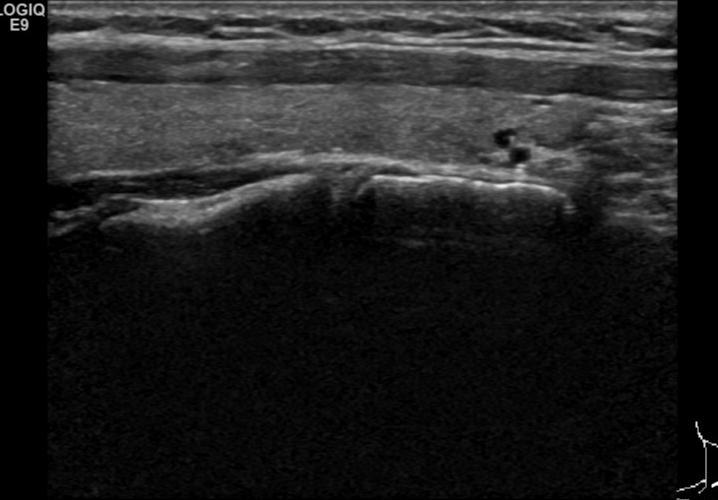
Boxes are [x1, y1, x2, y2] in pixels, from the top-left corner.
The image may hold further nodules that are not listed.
Ultrasound of the thyroid gland, two-dimensional grey-scale view.
A nodule lies at [483, 123, 520, 153]. Its width is under a tenth of the image's. Biopsy result: benign.